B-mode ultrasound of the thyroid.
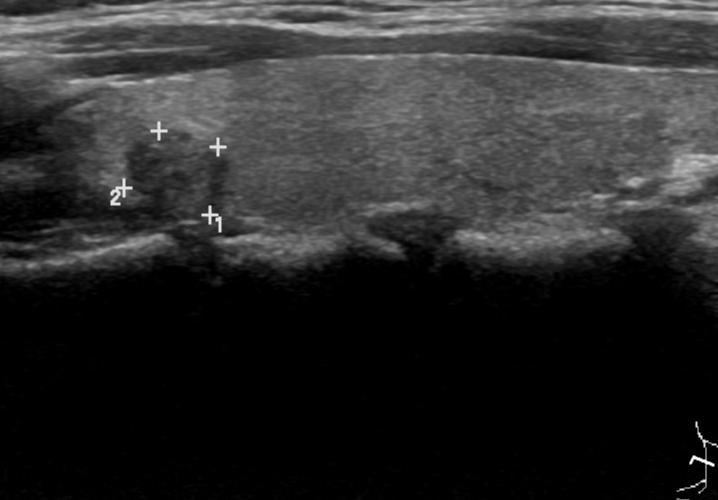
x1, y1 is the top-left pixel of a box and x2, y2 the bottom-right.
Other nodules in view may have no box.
A thyroid nodule is seen at (x1=125 y1=118 x2=231 y2=223). Biopsy showed it to be malignant.